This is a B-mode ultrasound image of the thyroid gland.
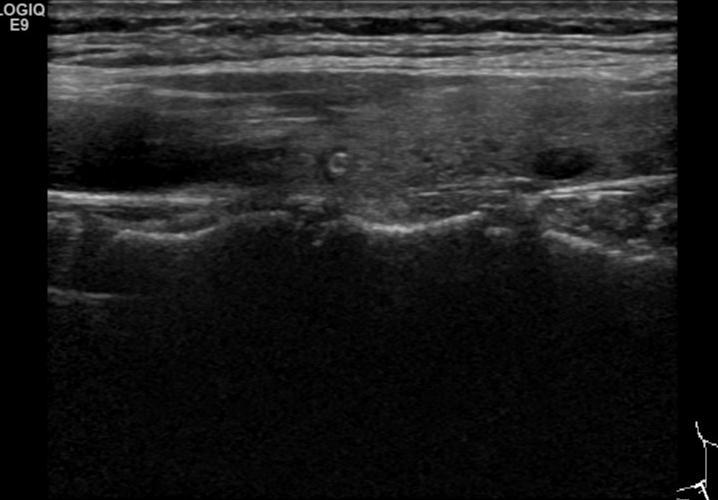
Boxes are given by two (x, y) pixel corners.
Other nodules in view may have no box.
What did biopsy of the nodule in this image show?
Biopsy showed a benign nodule.
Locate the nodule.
The nodule is at (311, 142)-(353, 187).